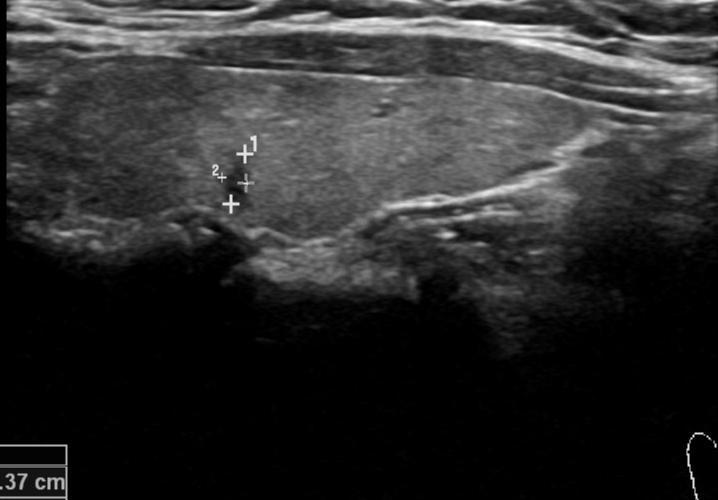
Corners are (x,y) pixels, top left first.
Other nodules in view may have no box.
Ultrasound of the thyroid gland, two-dimensional grey-scale view.
Ultrasound: A nodule lies at (221,156) to (244,210).
Biopsy: Malignant.